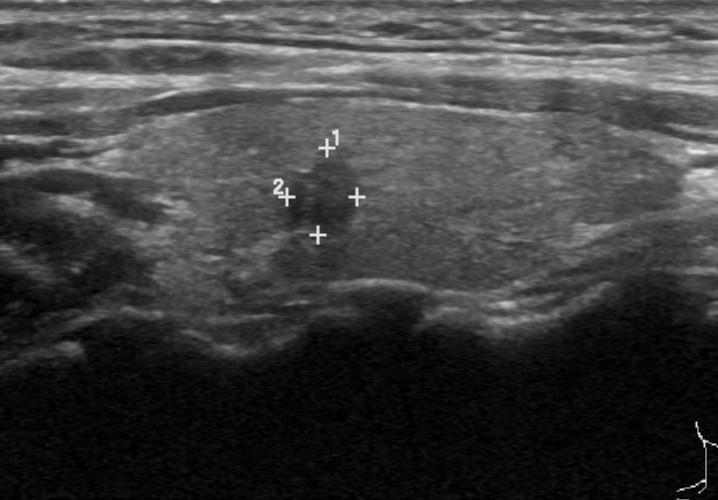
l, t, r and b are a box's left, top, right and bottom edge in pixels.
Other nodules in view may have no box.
Ultrasound of the thyroid gland, two-dimensional grey-scale view.
A thyroid nodule is seen at (l=285, t=152, r=358, b=230). Its width is about a tenth of the image's. Malignant on biopsy.